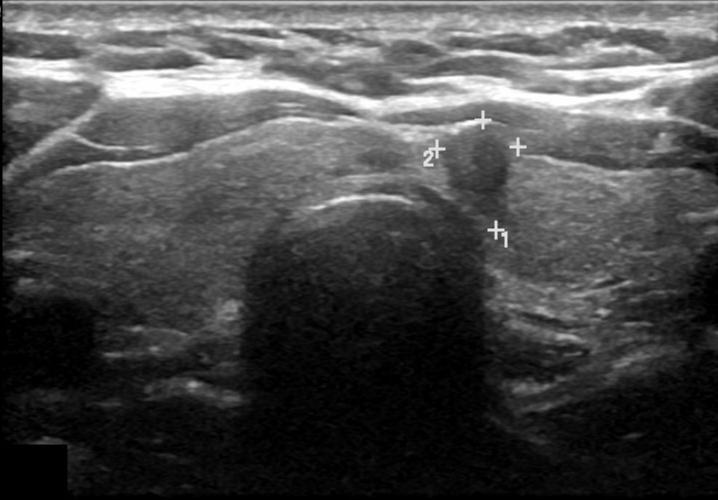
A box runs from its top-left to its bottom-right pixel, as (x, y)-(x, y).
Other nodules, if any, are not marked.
Ultrasound of the thyroid gland, two-dimensional grey-scale view.
A malignant thyroid nodule, confirmed by biopsy, at (440, 121)-(513, 219).